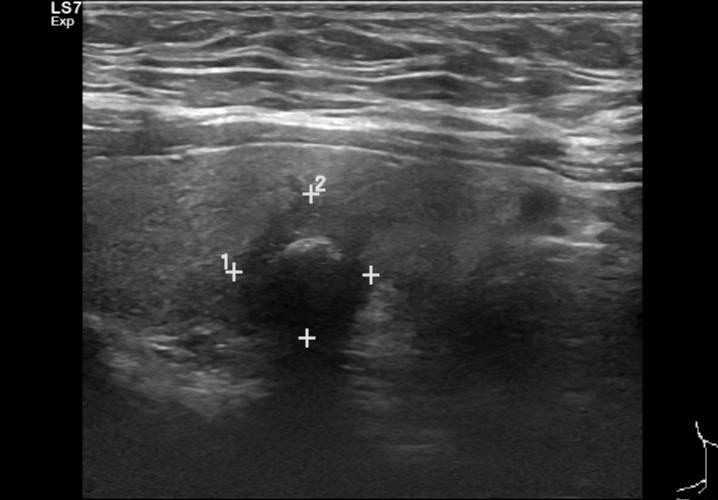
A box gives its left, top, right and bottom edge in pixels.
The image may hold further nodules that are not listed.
Grey-scale thyroid ultrasound image.
{"nodules": [{"box": [236, 192, 370, 329]}], "biopsy": "malignant"}